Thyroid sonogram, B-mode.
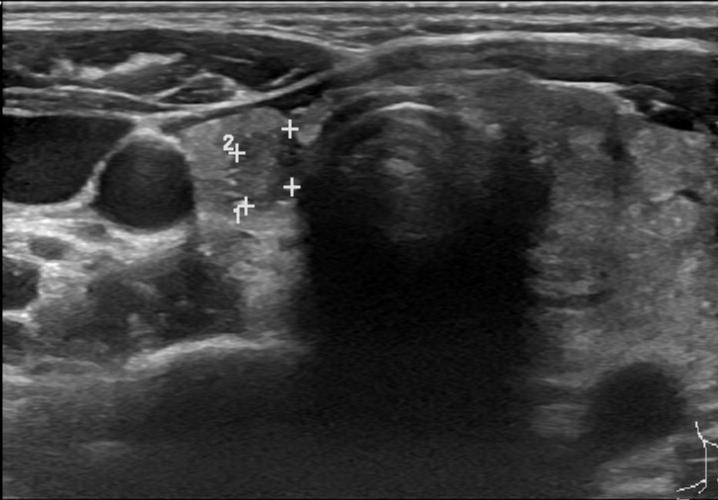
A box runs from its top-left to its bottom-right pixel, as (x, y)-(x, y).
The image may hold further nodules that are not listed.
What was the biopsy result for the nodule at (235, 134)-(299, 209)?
Malignant on biopsy.